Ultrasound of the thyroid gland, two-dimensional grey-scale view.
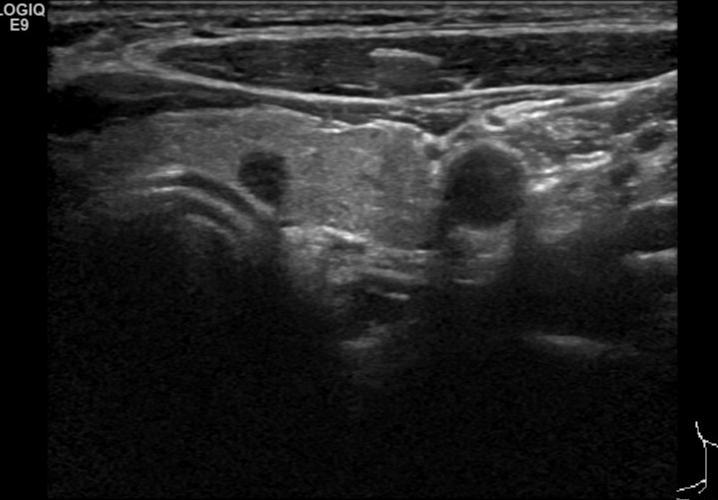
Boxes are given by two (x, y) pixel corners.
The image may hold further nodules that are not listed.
Ultrasound: Thyroid nodule at (229, 137)-(308, 213).
Biopsy: Malignant nodule.